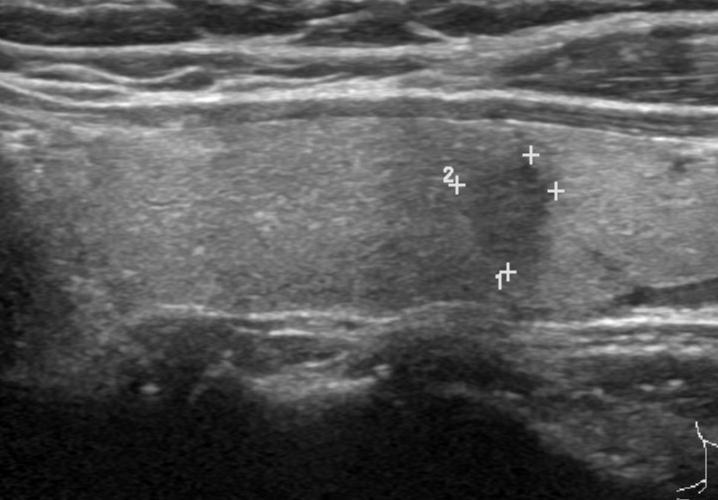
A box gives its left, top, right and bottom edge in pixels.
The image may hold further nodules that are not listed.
Ultrasound of the thyroid gland, two-dimensional grey-scale view.
Thyroid nodule at [460, 150, 557, 263]. Biopsy showed it to be malignant.